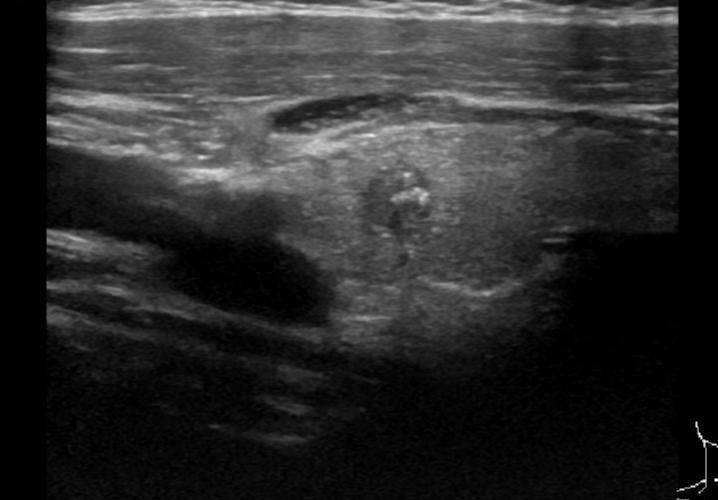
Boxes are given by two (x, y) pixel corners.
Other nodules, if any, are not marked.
Neck ultrasound showing the thyroid, grey scale.
A malignant thyroid nodule, confirmed by biopsy, at (353, 154)-(432, 239).